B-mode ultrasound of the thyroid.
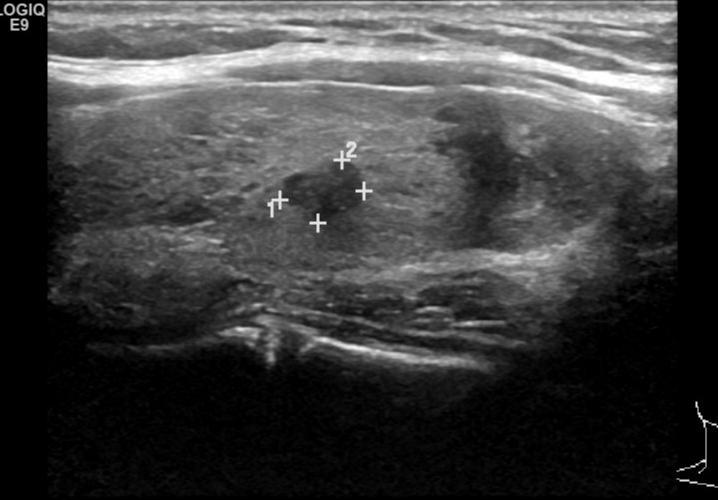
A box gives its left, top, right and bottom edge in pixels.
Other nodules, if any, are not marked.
nodule box: [283, 158, 354, 211]
biopsy: malignant